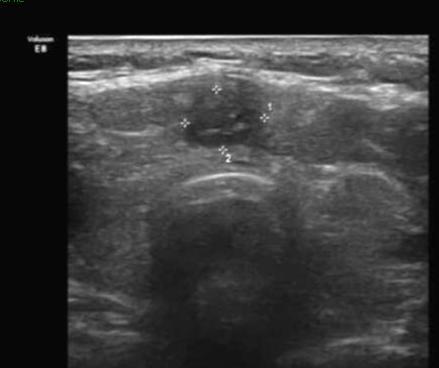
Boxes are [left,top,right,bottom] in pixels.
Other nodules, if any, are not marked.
Thyroid sonogram, B-mode.
A nodule lies at [184,88,265,146]. Its width is about a fifth of the image's. Biopsy showed it to be malignant.